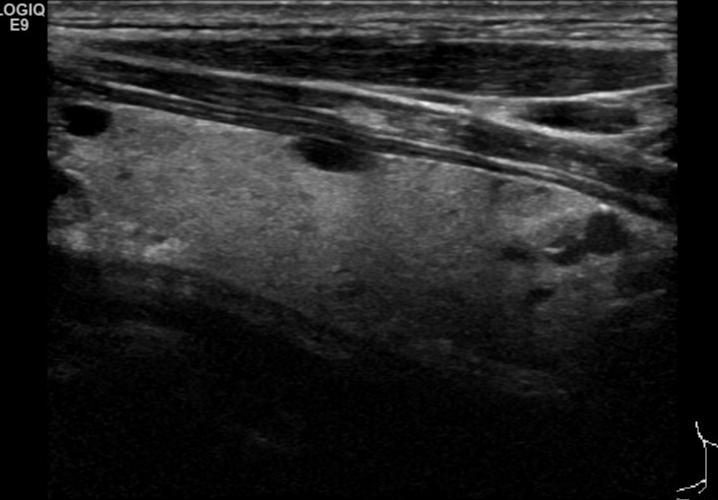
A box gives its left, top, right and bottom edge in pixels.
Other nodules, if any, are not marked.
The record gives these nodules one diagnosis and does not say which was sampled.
This is a B-mode ultrasound image of the thyroid gland.
{"nodules": [{"box": [277, 123, 380, 175]}, {"box": [477, 167, 566, 222]}], "recorded_diagnosis": "benign"}